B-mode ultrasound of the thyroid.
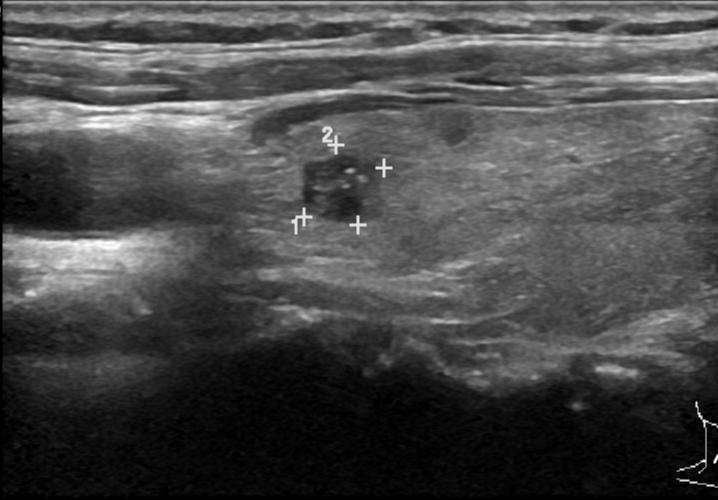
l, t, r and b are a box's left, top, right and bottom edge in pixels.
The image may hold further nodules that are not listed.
A thyroid nodule is seen at (l=295, t=148, r=377, b=224). Its width is about an eighth of the image's. Malignant on biopsy.